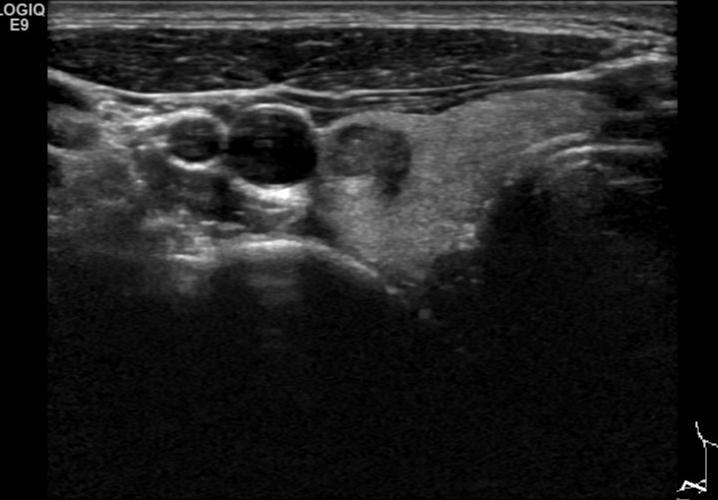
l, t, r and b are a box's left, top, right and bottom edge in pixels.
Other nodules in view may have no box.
B-mode ultrasound of the thyroid.
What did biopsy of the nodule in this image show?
It was malignant on biopsy.
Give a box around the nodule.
(l=321, t=115, r=424, b=210)